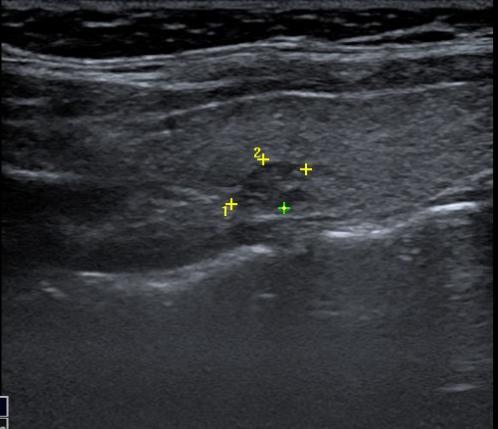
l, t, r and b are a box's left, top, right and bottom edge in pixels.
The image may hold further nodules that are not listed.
B-mode thyroid ultrasound.
Location: (l=234, t=160, r=299, b=206)
Pathology: benign